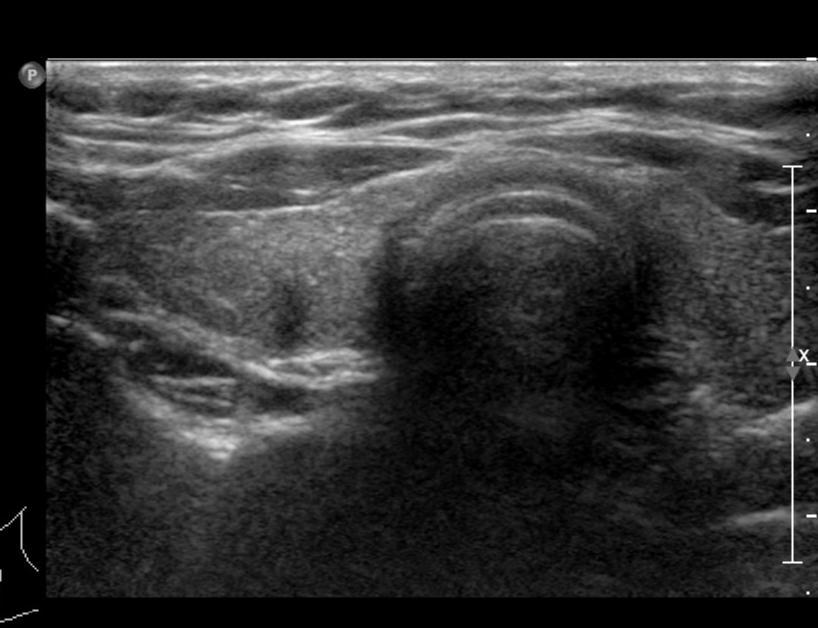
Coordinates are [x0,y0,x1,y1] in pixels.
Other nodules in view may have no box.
This is a B-mode ultrasound image of the thyroid gland.
A nodule lies at [257,267,320,352]. It spans less than a tenth of the image width. Biopsy showed it to be malignant.